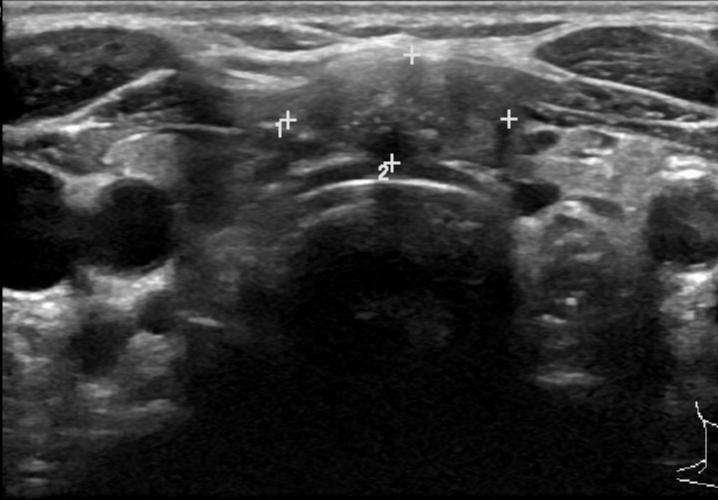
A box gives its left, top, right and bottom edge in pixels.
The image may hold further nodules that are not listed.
Still image from a thyroid ultrasound examination.
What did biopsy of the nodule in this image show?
Malignant.
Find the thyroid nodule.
At [290, 45, 505, 160].